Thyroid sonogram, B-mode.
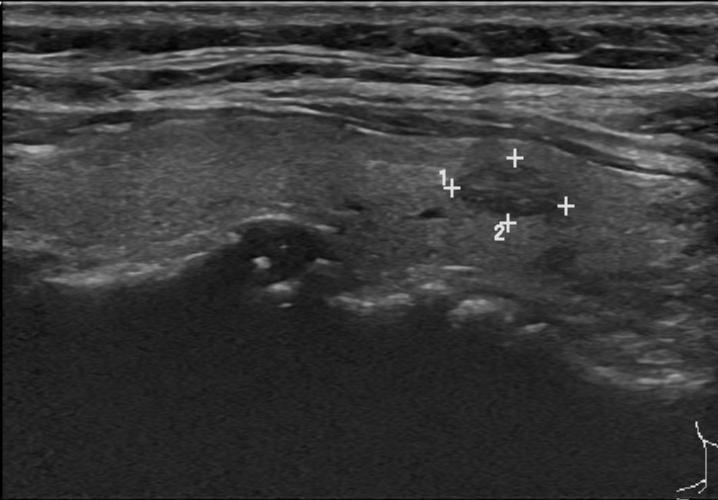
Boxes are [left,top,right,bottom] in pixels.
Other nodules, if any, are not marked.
Findings: A thyroid nodule occupies [453,150,565,223].
Pathology: Benign nodule.